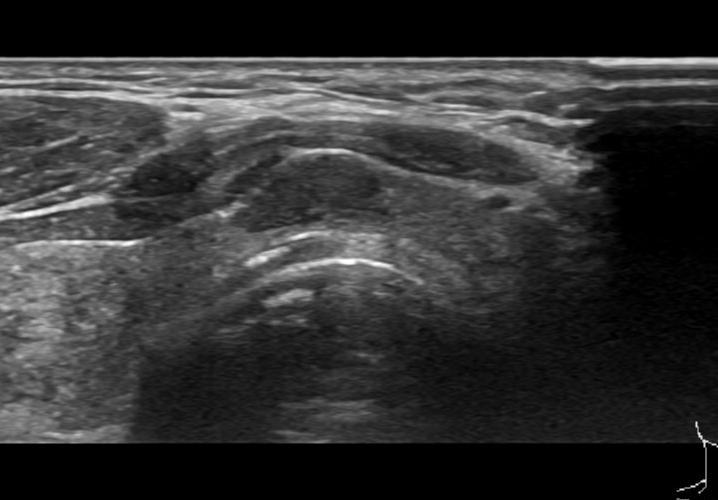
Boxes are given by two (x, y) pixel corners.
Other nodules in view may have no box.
B-mode thyroid ultrasound.
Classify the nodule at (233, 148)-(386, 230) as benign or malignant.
Malignant.